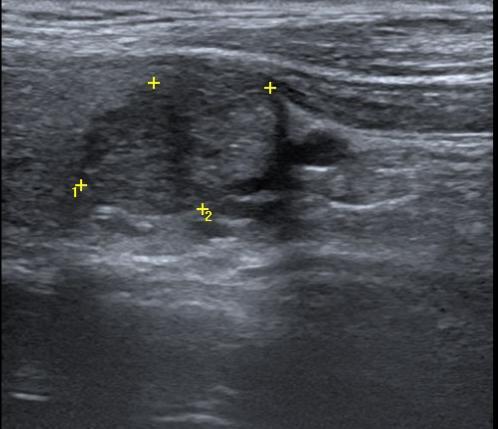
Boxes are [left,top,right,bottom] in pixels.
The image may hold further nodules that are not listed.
Grey-scale thyroid ultrasound image.
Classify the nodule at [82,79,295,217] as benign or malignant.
Malignant.